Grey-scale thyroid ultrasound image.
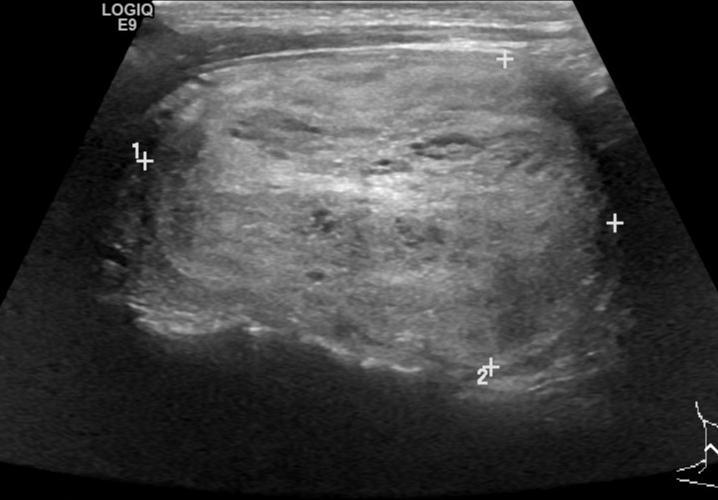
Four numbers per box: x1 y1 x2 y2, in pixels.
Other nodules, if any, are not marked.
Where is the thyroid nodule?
(156 43 614 375)
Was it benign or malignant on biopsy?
Benign.